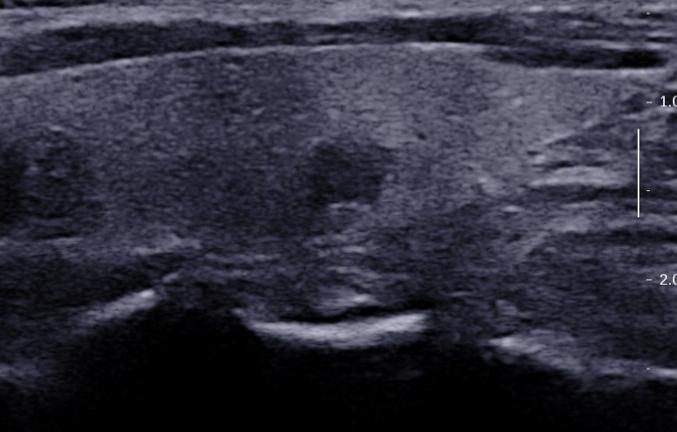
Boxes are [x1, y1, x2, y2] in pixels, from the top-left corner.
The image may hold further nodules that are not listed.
Neck ultrasound showing the thyroid, grey scale.
Finding: A thyroid nodule occupies [296, 124, 402, 223].
Outcome: Malignant nodule.